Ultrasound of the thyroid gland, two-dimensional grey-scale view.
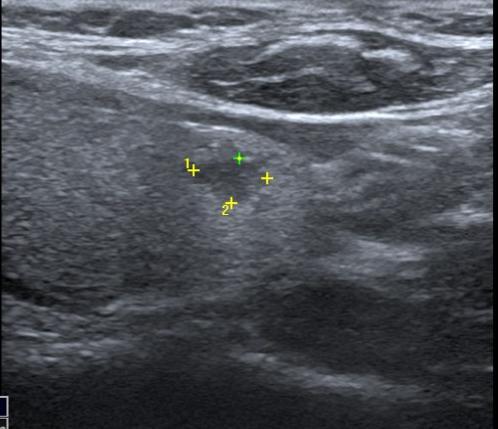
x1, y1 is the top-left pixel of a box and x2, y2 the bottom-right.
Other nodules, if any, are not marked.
The nodule is at (x1=192 y1=152 x2=271 y2=203). Biopsy showed it to be malignant.